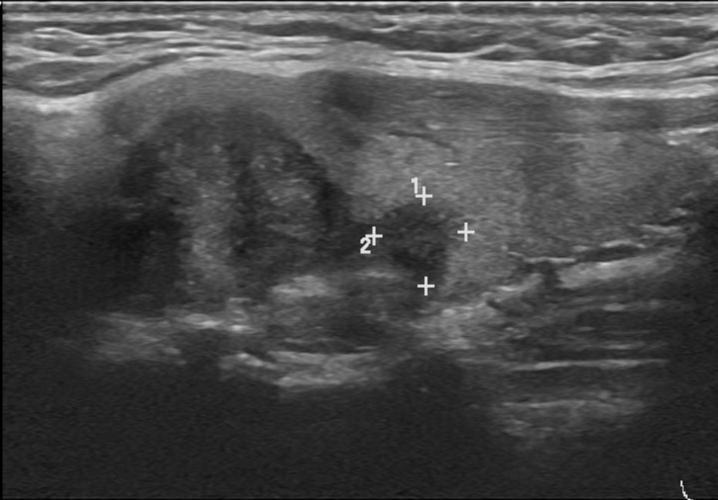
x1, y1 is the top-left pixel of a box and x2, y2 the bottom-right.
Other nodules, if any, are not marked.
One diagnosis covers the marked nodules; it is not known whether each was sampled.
Grey-scale thyroid ultrasound image.
Two nodules, left to right, at (x1=102 y1=107 x2=353 y2=312); (x1=377 y1=198 x2=456 y2=282). Recorded diagnosis for the nodules together: malignant.